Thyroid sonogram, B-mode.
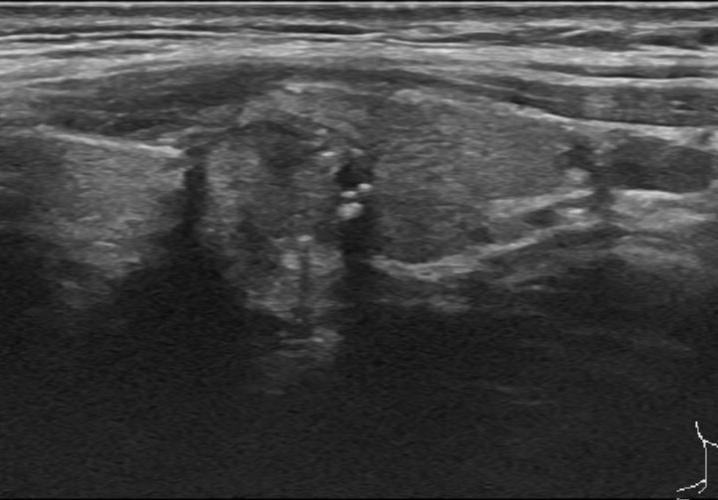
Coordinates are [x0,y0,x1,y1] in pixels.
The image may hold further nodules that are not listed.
Malignant nodule (biopsy-confirmed): [184,114,382,244]. It spans about a quarter of the image width.